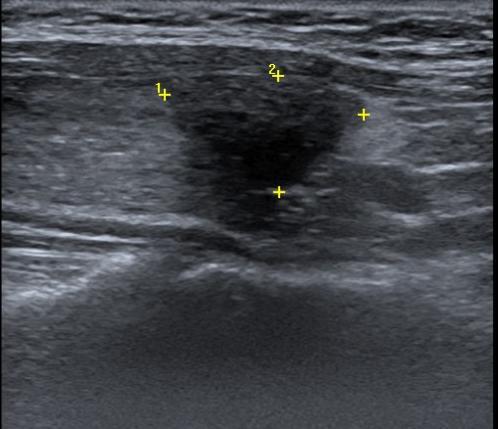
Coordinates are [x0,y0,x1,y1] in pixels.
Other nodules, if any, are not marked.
Grey-scale thyroid ultrasound image.
A nodule lies at [170,73,354,185]. Biopsy result: benign.